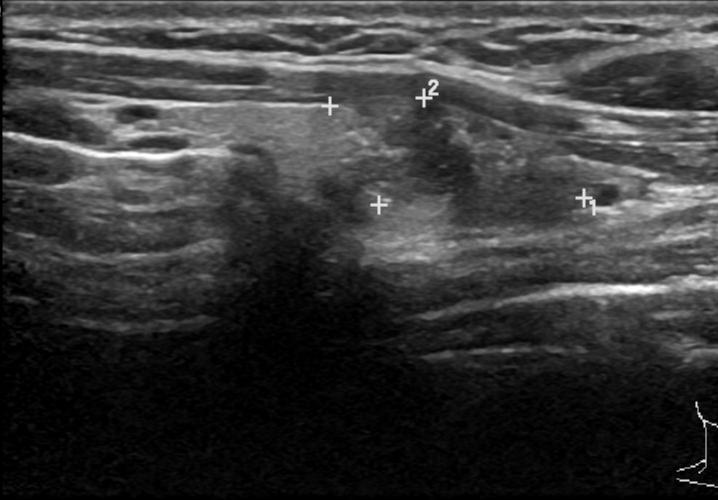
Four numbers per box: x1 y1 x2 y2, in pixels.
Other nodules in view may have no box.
Ultrasound of the thyroid gland, two-dimensional grey-scale view.
Finding: There is a thyroid nodule at (334 99 581 234).
Outcome: Malignant nodule.